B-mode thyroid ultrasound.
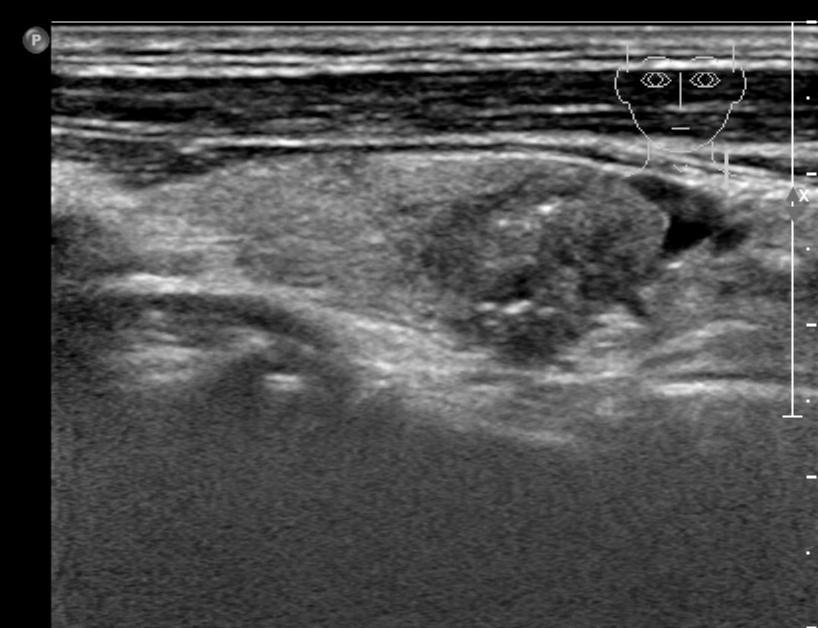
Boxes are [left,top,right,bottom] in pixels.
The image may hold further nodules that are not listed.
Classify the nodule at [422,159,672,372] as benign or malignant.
Malignant on biopsy.